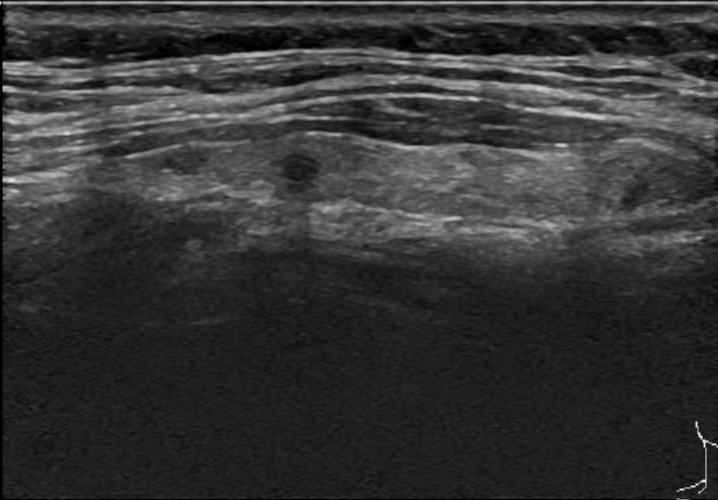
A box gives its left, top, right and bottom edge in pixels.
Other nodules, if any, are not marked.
Grey-scale thyroid ultrasound image.
Nodule: [271, 146, 328, 197]
Biopsy result: malignant